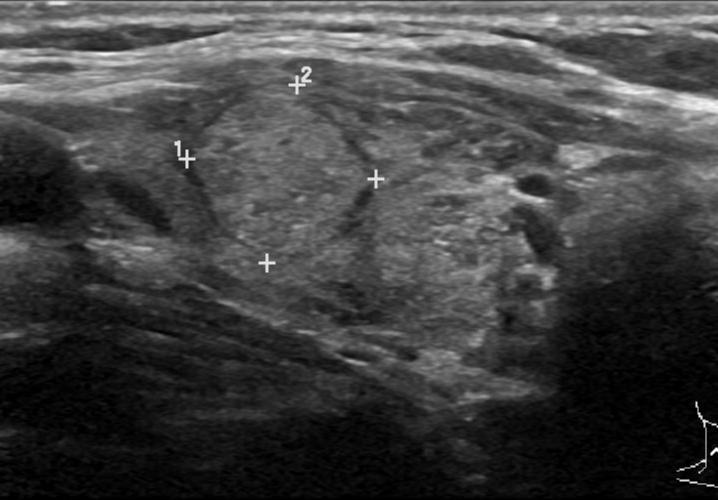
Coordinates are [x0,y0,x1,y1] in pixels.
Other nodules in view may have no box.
Ultrasound of the thyroid gland, two-dimensional grey-scale view.
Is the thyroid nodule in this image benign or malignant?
It was benign on biopsy.
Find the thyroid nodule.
The nodule is at [185,82,376,262].